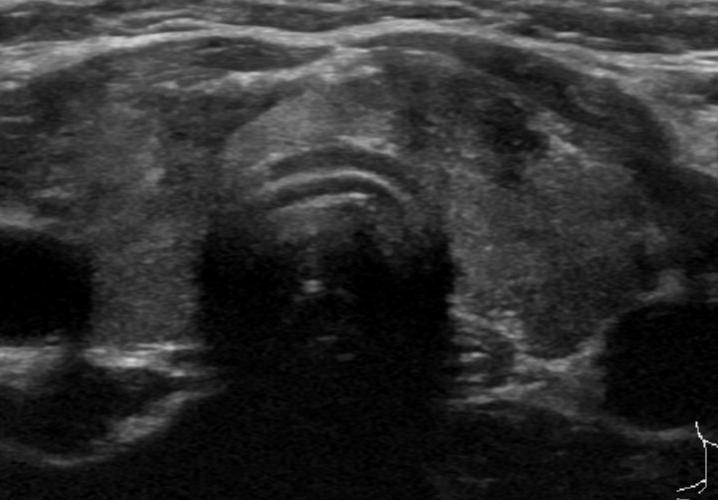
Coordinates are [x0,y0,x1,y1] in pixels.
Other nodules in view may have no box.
B-mode thyroid ultrasound.
biopsy: malignant
nodule box: [370,31,565,197]